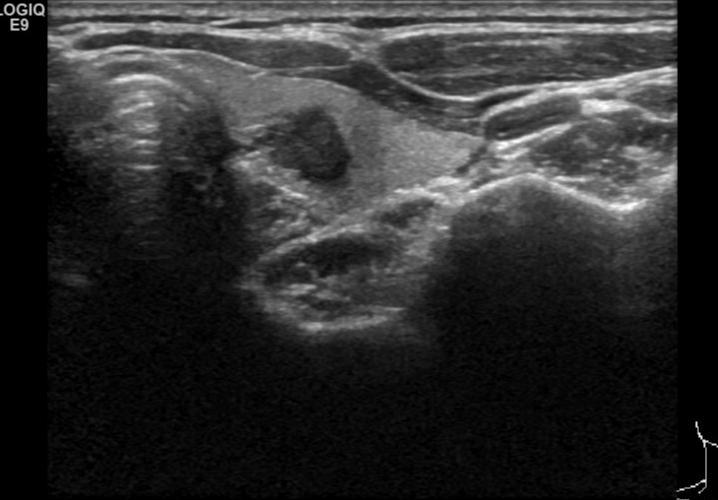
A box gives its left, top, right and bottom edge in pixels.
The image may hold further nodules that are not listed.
Grey-scale thyroid ultrasound image.
Ultrasound: A thyroid nodule is seen at [267, 94, 353, 199].
Biopsy: Malignant nodule.